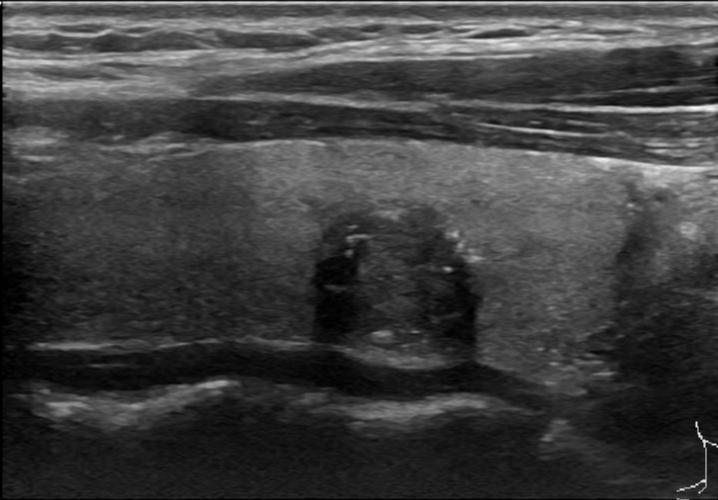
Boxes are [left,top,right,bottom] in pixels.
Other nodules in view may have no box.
Grey-scale thyroid ultrasound image.
{"nodules": [{"box": [302,194,484,341]}], "biopsy": "malignant"}